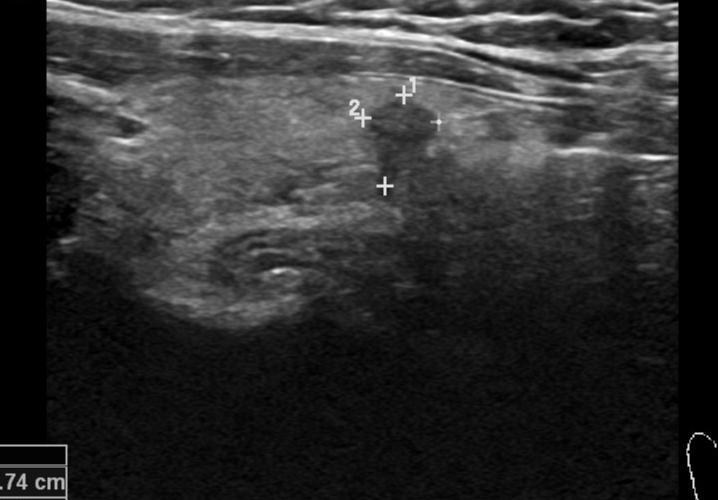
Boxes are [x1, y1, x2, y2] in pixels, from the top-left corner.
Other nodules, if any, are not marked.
Grey-scale thyroid ultrasound image.
{"nodules": [{"box": [366, 94, 437, 174]}], "biopsy": "malignant"}